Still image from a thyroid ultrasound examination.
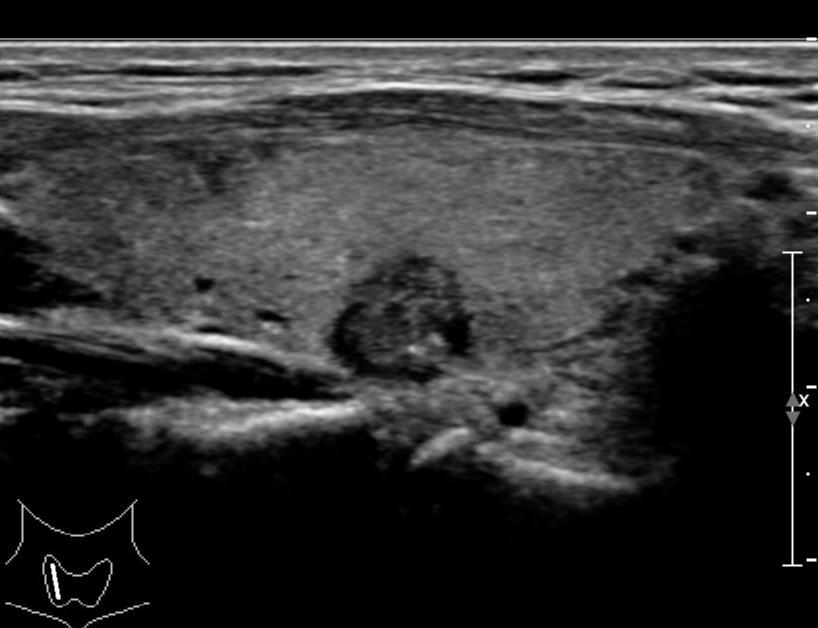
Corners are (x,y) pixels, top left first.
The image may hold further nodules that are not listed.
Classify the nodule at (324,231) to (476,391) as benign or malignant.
Malignant on biopsy.